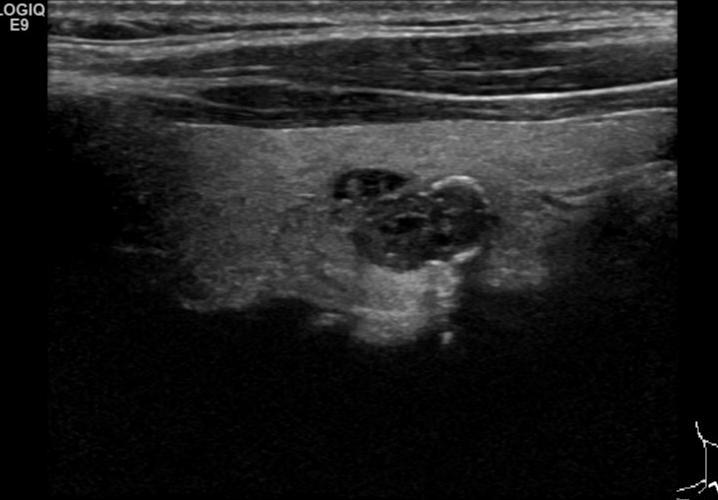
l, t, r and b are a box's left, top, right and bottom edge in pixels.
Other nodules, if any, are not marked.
B-mode ultrasound of the thyroid.
Findings: A nodule lies at (l=345, t=170, r=510, b=282). It spans about a quarter of the image width.
Pathology: Benign nodule.